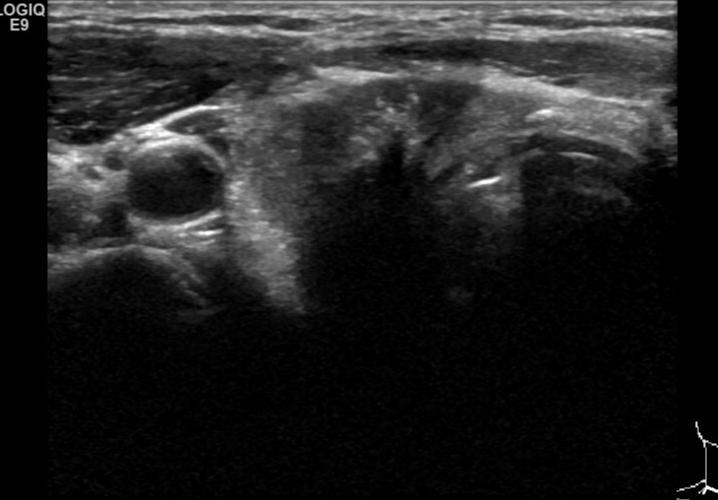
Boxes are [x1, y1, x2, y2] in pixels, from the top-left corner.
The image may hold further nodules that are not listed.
Grey-scale thyroid ultrasound image.
Malignant nodule (biopsy-confirmed): [245, 52, 488, 228]. It spans about a third of the image width.